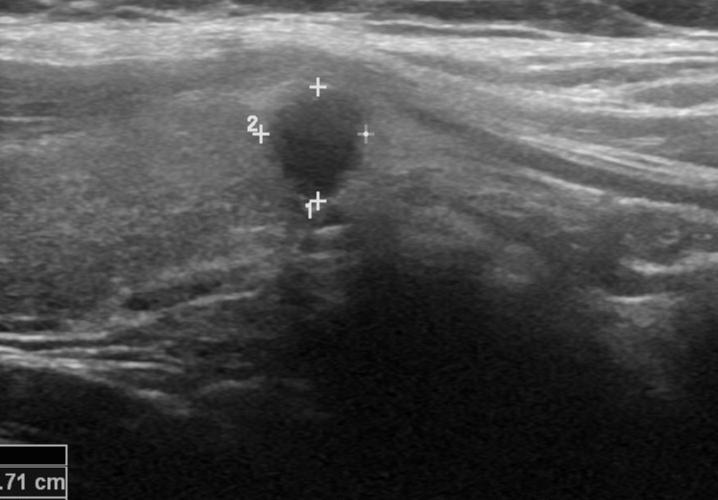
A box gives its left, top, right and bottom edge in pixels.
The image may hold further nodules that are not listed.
Ultrasound of the thyroid gland, two-dimensional grey-scale view.
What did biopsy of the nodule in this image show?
It was malignant on biopsy.
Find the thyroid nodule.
[267, 89, 357, 194]